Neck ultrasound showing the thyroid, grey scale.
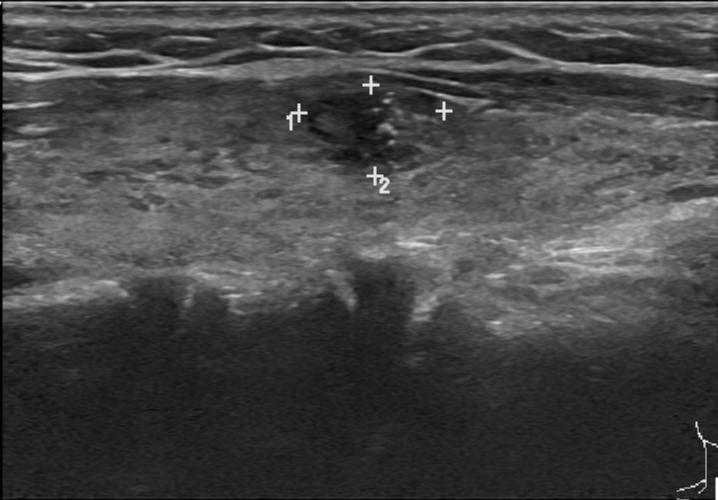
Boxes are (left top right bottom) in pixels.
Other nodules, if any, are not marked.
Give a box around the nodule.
(301 83 438 170)
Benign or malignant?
Malignant on biopsy.